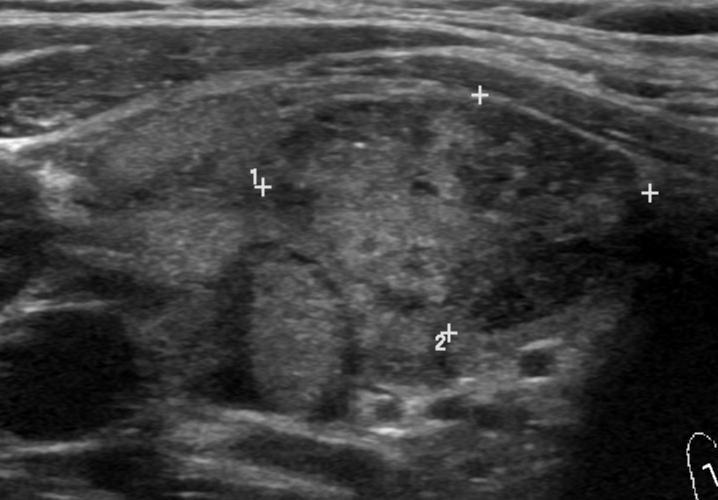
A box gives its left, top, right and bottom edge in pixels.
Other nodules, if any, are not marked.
B-mode ultrasound of the thyroid.
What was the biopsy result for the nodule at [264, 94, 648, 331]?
Biopsy showed a benign nodule.